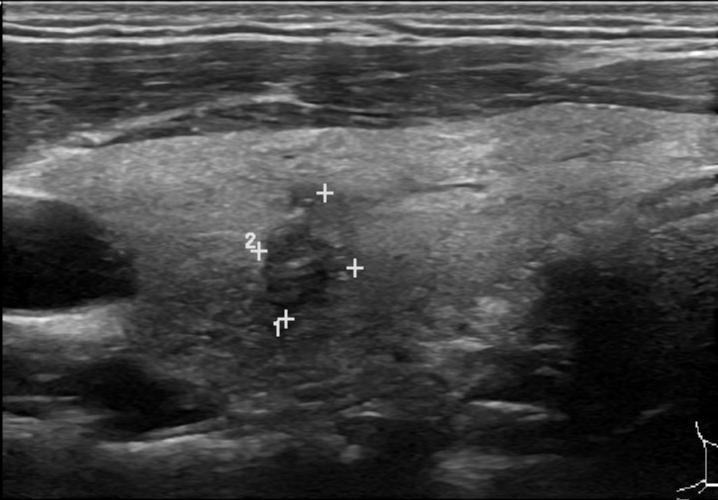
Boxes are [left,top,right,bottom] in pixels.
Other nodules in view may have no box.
This is a B-mode ultrasound image of the thyroid gland.
{"nodules": [{"box": [264,186,356,316]}], "biopsy": "malignant"}